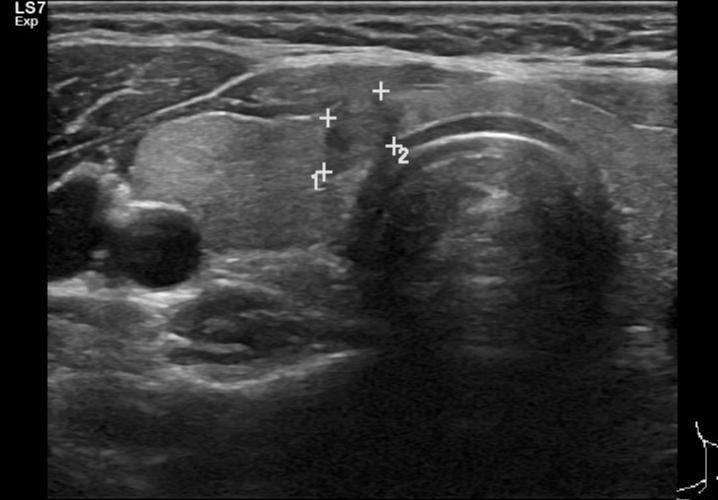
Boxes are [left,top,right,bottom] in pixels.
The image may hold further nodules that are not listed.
Thyroid sonogram, B-mode.
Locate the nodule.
At [324,97,400,182].
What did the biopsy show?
Malignant on biopsy.